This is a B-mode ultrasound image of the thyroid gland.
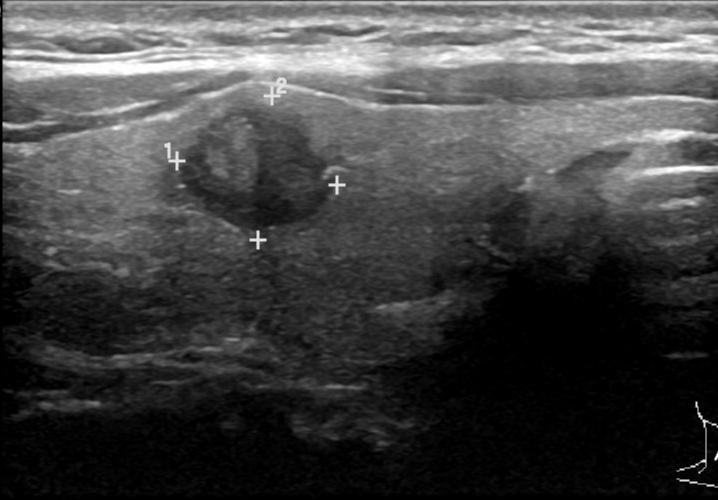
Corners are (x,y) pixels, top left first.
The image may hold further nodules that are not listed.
Malignant nodule (biopsy-confirmed): (182,93) to (329,234). It spans about a fifth of the image width.